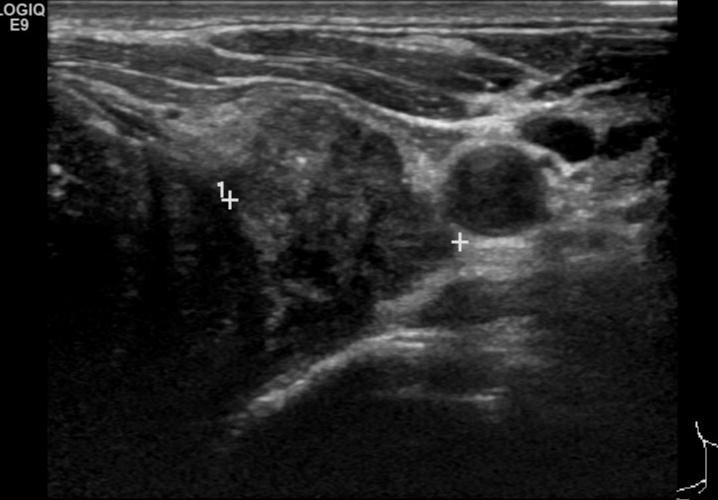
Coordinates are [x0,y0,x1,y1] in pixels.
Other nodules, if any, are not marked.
Thyroid sonogram, B-mode.
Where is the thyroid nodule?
The nodule is at [239,84,450,313].
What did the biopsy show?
Malignant.